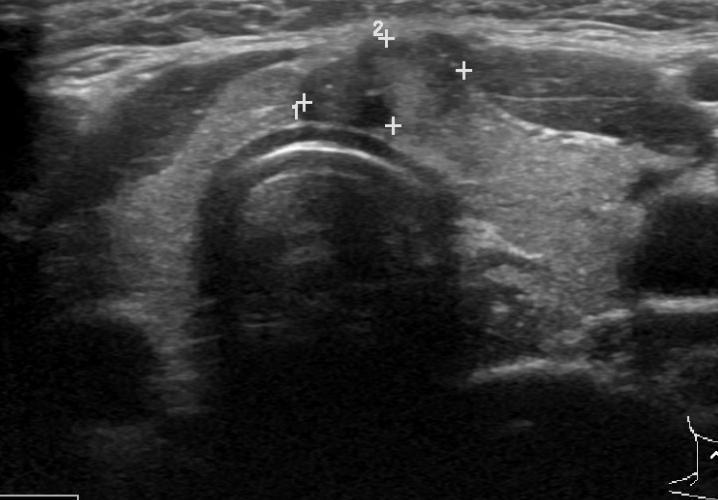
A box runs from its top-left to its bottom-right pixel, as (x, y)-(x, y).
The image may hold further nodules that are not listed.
Neck ultrasound showing the thyroid, grey scale.
A thyroid nodule is seen at (298, 31)-(473, 133). It spans about a quarter of the image width. Biopsy result: malignant.